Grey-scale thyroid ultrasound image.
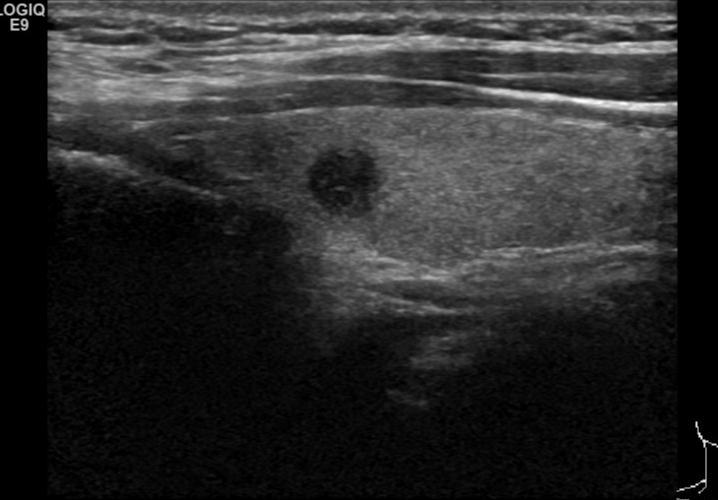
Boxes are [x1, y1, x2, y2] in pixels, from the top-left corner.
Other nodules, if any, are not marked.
{"nodules": [{"box": [298, 130, 387, 228]}], "biopsy": "malignant"}